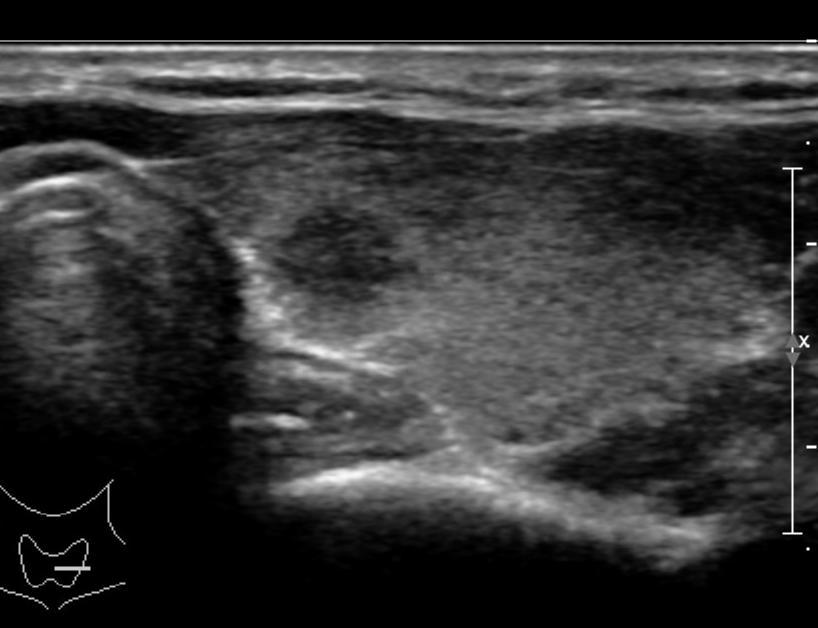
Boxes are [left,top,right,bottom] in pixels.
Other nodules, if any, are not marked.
Neck ultrasound showing the thyroid, grey scale.
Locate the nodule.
At [259,188,424,315].
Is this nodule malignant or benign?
It was malignant on biopsy.